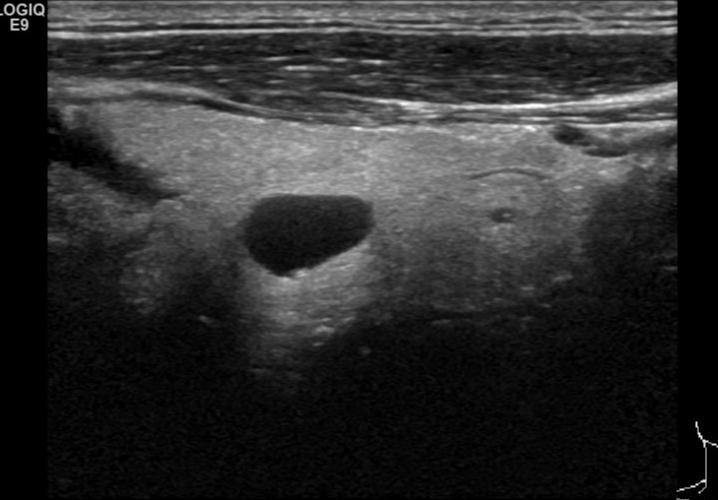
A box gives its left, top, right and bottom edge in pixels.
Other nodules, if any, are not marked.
Grey-scale thyroid ultrasound image.
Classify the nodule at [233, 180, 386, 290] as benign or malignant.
It was benign on biopsy.